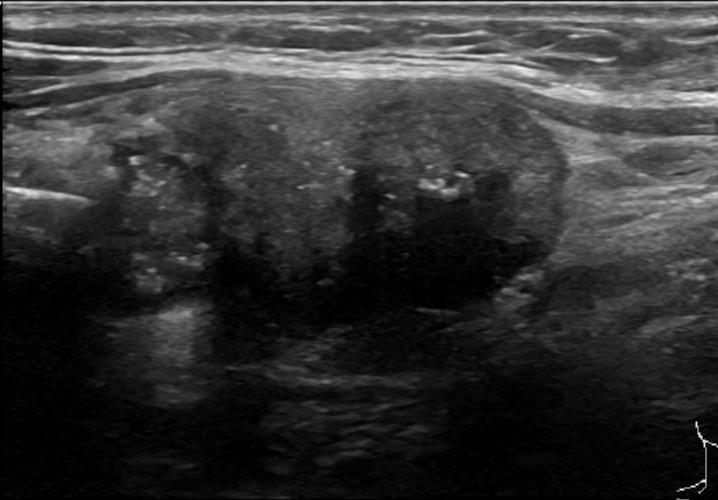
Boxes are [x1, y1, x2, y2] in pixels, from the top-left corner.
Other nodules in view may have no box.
Ultrasound of the thyroid gland, two-dimensional grey-scale view.
Biopsy-proven malignant nodule at [102, 74, 575, 328]. Its width is about two thirds of the image's.